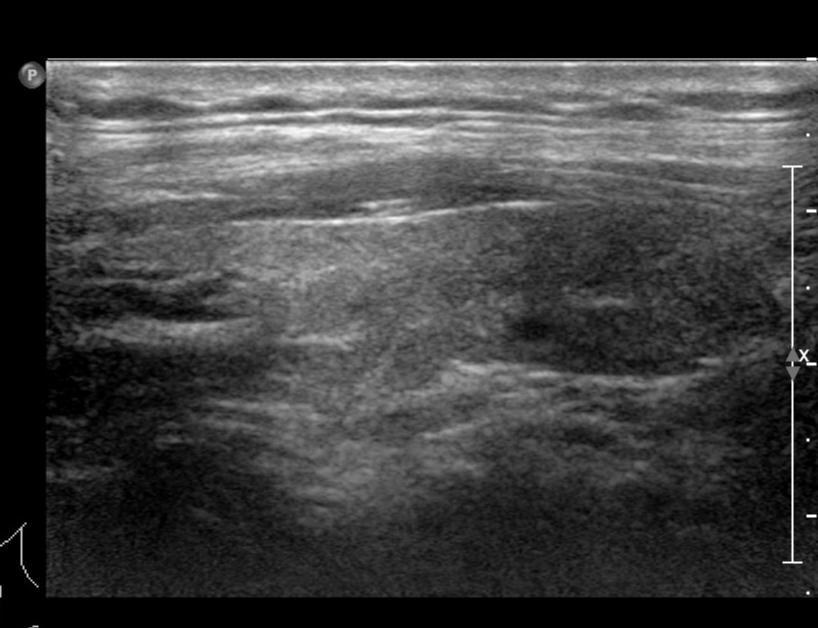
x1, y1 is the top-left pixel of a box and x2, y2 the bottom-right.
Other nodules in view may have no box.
This is a B-mode ultrasound image of the thyroid gland.
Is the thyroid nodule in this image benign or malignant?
Malignant.
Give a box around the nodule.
The nodule is at (x1=502 y1=303 x2=560 y2=360).